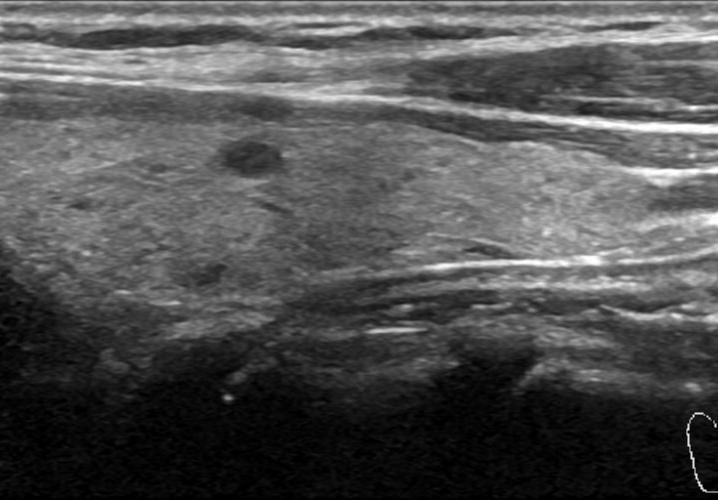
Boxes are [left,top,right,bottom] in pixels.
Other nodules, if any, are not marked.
Grey-scale thyroid ultrasound image.
The nodule is at [207,137,283,180]. The biopsy-confirmed diagnosis is benign.